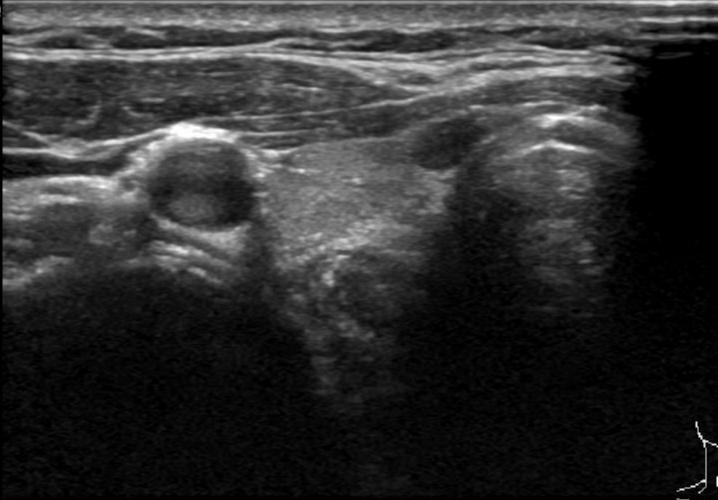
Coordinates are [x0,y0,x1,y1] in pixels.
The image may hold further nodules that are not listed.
B-mode ultrasound of the thyroid.
{"nodules": [{"box": [410,107,489,180]}], "biopsy": "benign"}